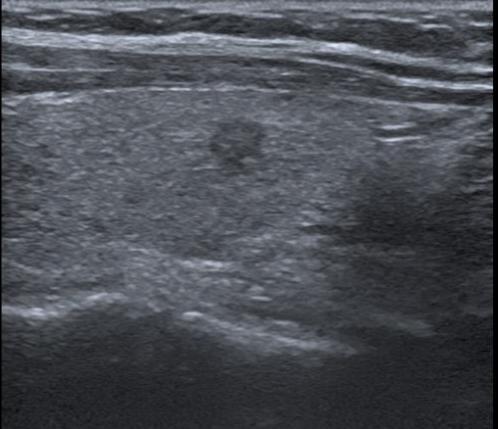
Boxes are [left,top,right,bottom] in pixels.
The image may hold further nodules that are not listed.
Grey-scale thyroid ultrasound image.
FINDINGS
There is a thyroid nodule at [200,108,273,170].
BIOPSY
Malignant.